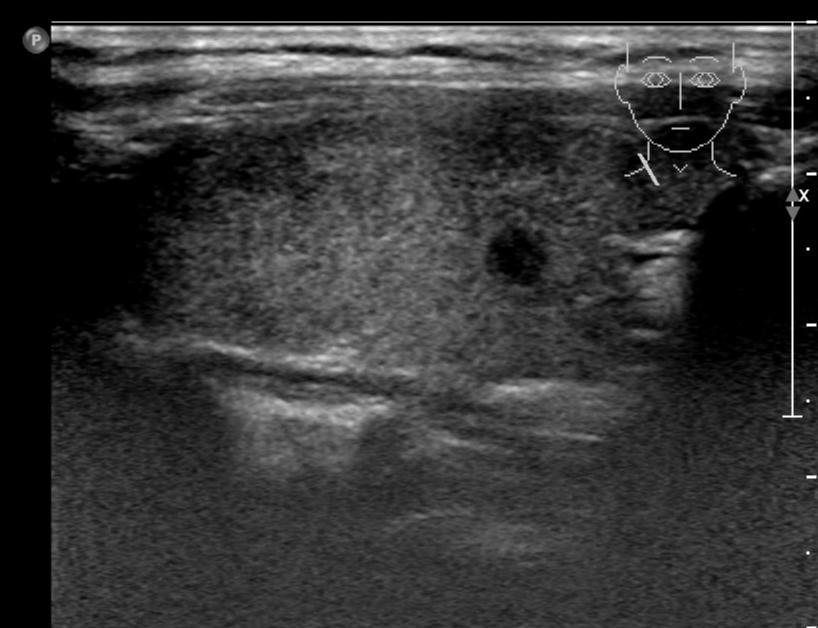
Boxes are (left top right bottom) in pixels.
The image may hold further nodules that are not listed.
Thyroid sonogram, B-mode.
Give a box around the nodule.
At (465 207 570 308).
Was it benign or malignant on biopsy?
Benign.